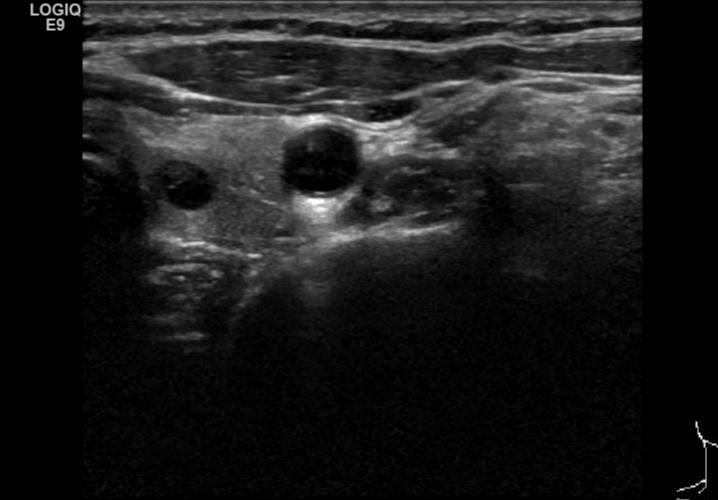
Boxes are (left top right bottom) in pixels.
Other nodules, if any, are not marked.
Grey-scale thyroid ultrasound image.
Finding: There is a thyroid nodule at (142 149 220 214).
Outcome: Benign nodule.